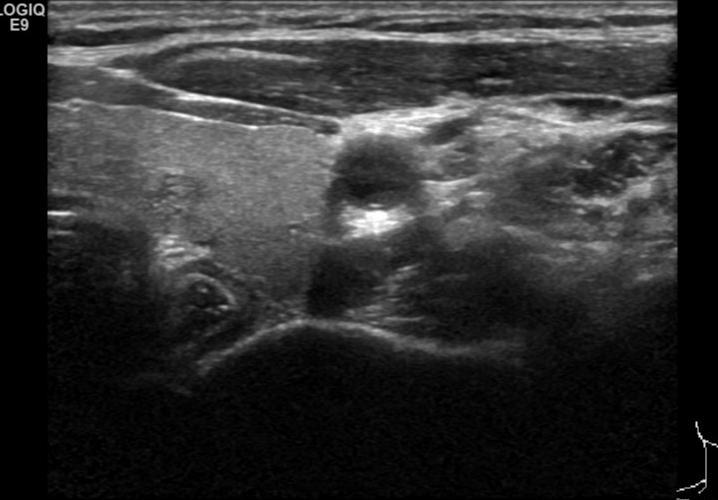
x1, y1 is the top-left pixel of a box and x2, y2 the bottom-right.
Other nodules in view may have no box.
B-mode ultrasound of the thyroid.
A thyroid nodule is seen at (x1=136 y1=154 x2=212 y2=234). The biopsy-confirmed diagnosis is benign.